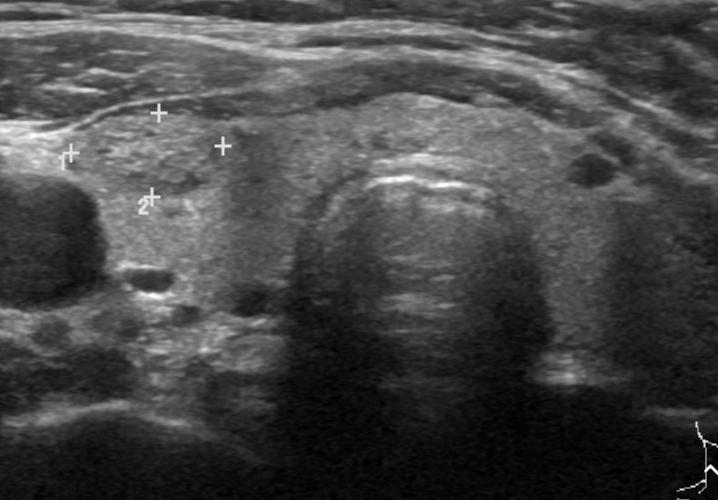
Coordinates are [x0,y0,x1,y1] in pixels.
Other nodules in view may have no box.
Grey-scale thyroid ultrasound image.
At [74,114,223,202] there is a thyroid nodule that proved benign on biopsy.